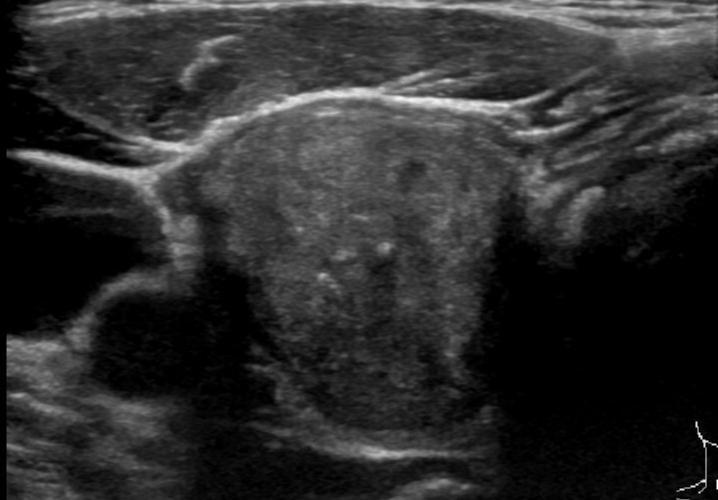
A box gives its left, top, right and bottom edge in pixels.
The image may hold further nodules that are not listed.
This is a B-mode ultrasound image of the thyroid gland.
{"nodules": [{"box": [184, 105, 552, 459]}], "biopsy": "malignant"}